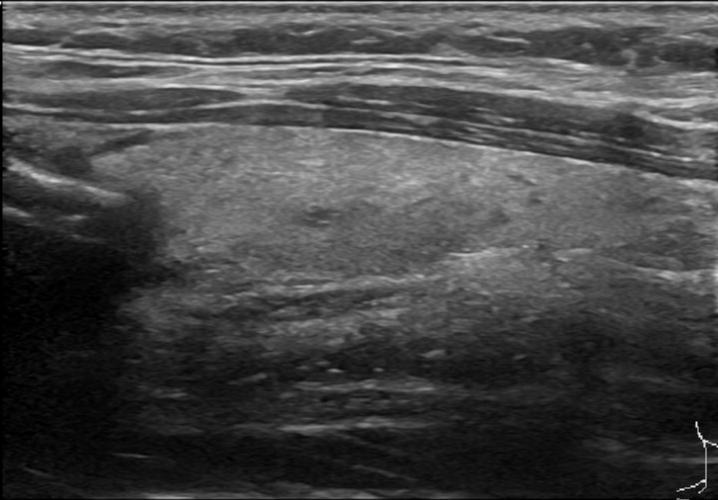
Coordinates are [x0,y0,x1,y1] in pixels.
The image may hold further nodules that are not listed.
Still image from a thyroid ultrasound examination.
{"nodules": [{"box": [287,194,346,235]}], "biopsy": "benign"}